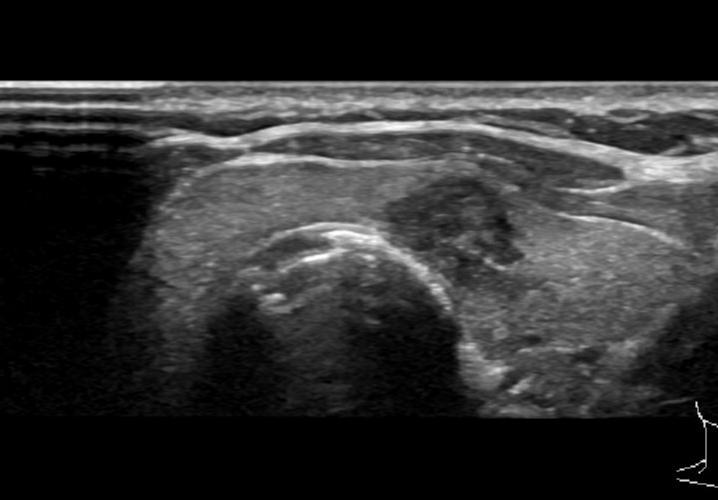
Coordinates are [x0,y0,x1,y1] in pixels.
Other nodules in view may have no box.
Still image from a thyroid ultrasound examination.
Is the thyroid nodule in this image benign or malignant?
Biopsy showed a malignant nodule.
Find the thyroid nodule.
The nodule is at [372,166,534,284].